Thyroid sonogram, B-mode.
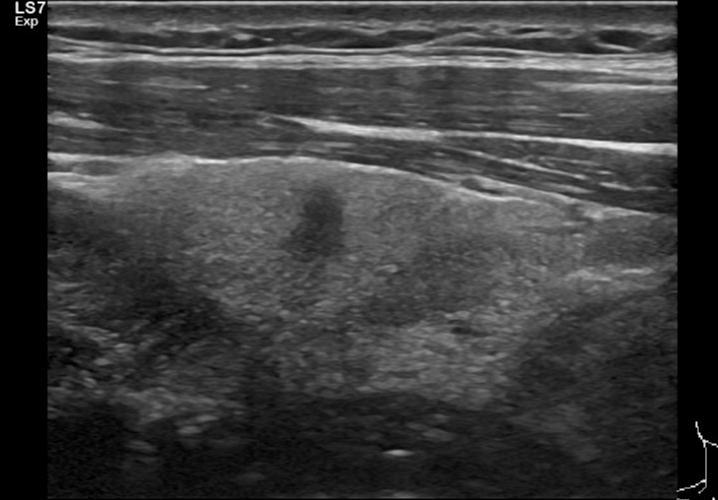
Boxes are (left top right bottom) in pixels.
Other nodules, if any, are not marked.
Findings: A nodule lies at (280 179 356 275).
Pathology: Malignant nodule.